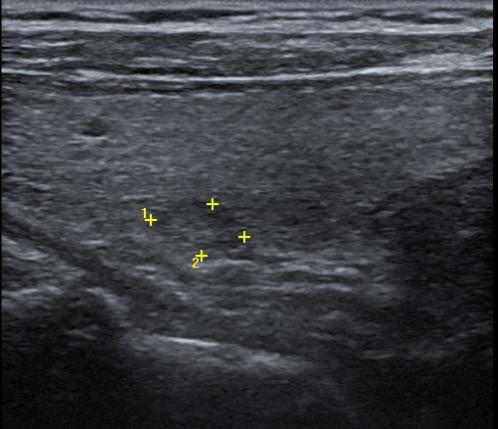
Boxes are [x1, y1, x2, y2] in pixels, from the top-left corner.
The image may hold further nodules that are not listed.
Grey-scale thyroid ultrasound image.
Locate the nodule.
[152, 200, 244, 261]
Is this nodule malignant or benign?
Benign on biopsy.